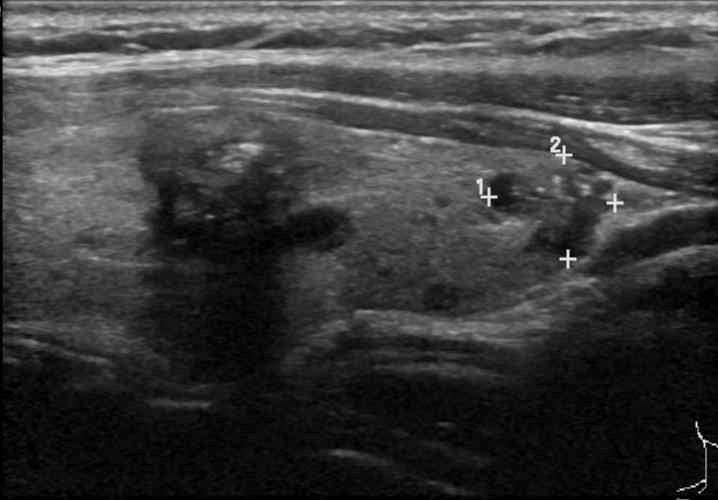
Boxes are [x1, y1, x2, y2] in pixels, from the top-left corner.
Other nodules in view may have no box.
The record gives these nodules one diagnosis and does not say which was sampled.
Thyroid sonogram, B-mode.
FINDINGS
Two nodules are marked, from left to right: [134, 111, 375, 270]; [492, 149, 609, 251].
DIAGNOSIS
Malignant (one diagnosis for the nodules together).